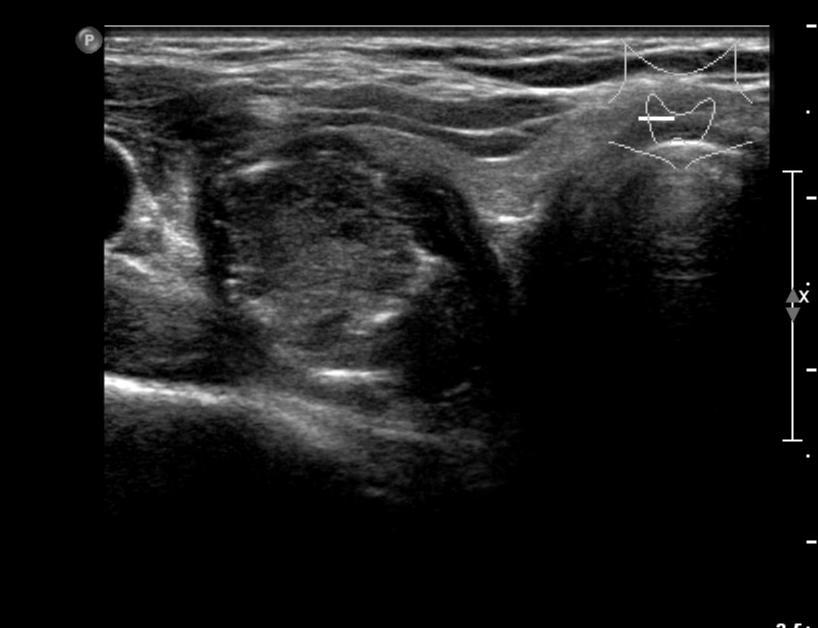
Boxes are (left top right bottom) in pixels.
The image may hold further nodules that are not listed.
Neck ultrasound showing the thyroid, grey scale.
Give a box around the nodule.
The nodule is at (195 135 462 363).
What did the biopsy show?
Biopsy showed a malignant nodule.